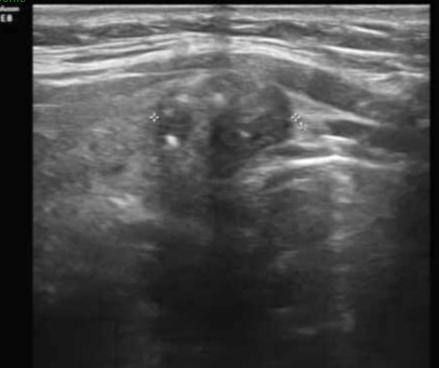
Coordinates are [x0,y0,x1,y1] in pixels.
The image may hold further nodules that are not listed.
Thyroid sonogram, B-mode.
{"nodules": [{"box": [150,65,301,166]}], "biopsy": "malignant"}